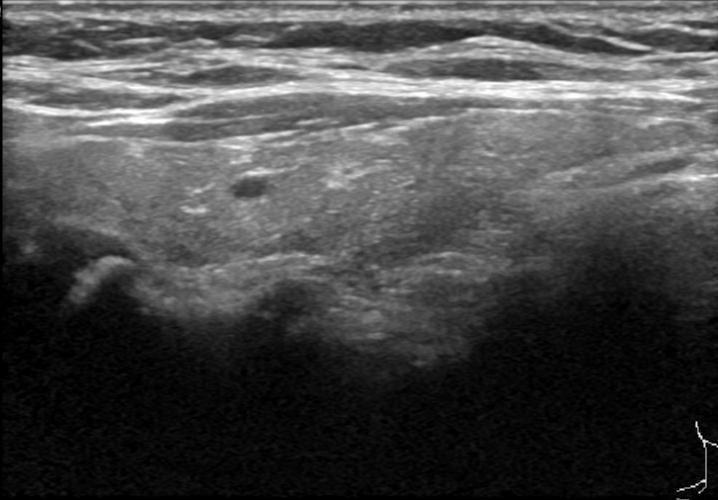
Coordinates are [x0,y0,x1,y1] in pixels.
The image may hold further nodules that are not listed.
Ultrasound of the thyroid gland, two-dimensional grey-scale view.
FINDINGS
There is a thyroid nodule at [220,167,279,211].
BIOPSY
Benign nodule.